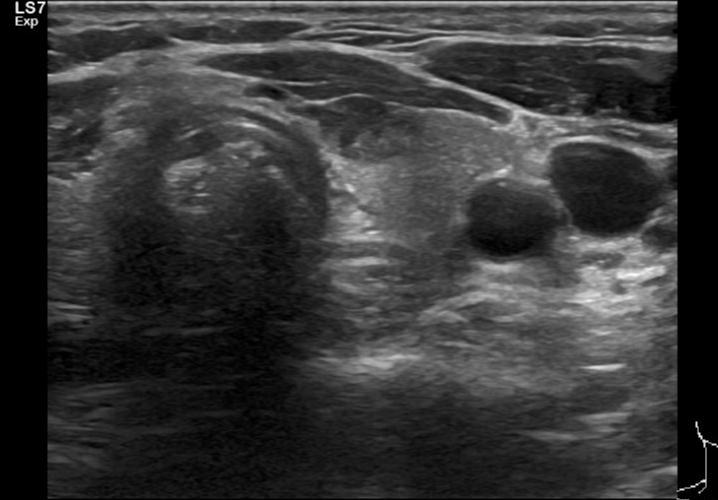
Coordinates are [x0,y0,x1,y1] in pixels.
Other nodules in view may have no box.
B-mode ultrasound of the thyroid.
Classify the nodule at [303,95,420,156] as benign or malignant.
Benign on biopsy.